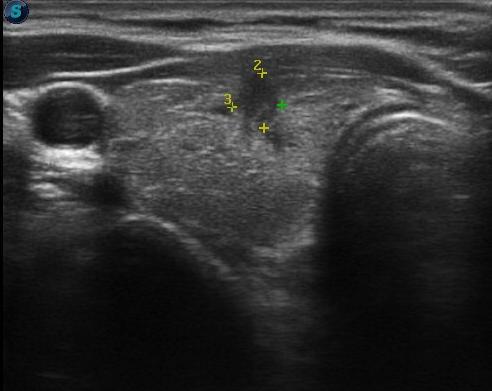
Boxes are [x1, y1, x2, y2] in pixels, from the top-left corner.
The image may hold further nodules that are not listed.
Ultrasound of the thyroid gland, two-dimensional grey-scale view.
Finding: The nodule is at [232, 67, 277, 125].
Outcome: Malignant nodule.